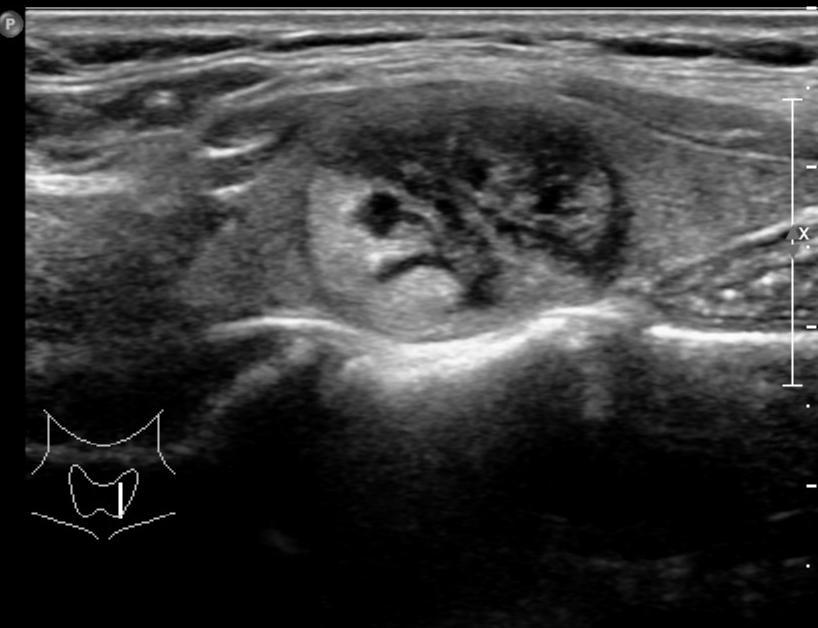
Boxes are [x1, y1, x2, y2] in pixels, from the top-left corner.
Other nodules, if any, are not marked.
Ultrasound of the thyroid gland, two-dimensional grey-scale view.
A thyroid nodule is seen at [289, 102, 637, 352]. Its width is about two fifths of the image's. Malignant on biopsy.